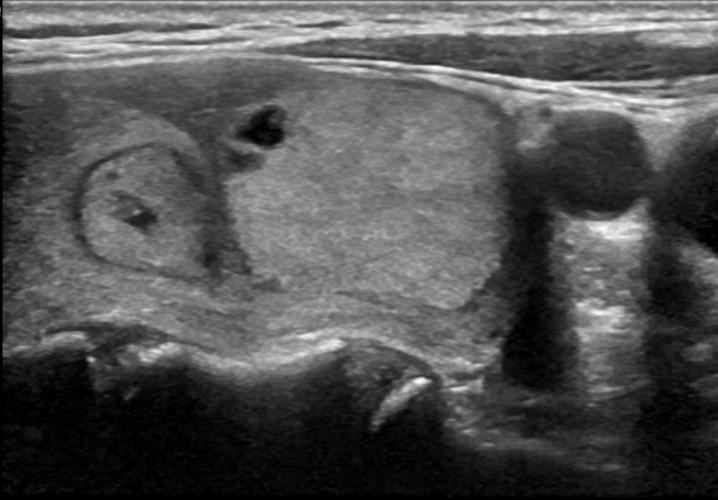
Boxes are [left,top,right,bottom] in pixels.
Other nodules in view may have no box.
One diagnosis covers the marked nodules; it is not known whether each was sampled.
Grey-scale thyroid ultrasound image.
Finding: Two nodules are marked, from left to right: [74,123,212,302]; [223,65,527,317].
Outcome: Benign, recorded for the image as a whole.